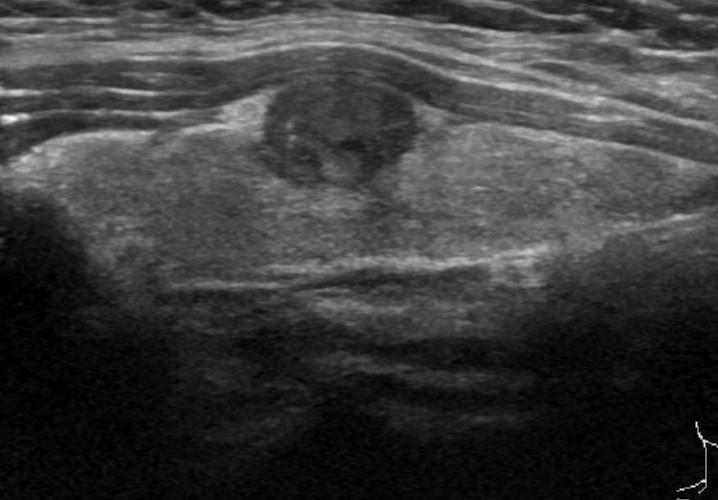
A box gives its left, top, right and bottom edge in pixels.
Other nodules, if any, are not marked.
Neck ultrasound showing the thyroid, grey scale.
Thyroid nodule at [253, 70, 429, 192]. It was malignant on biopsy.